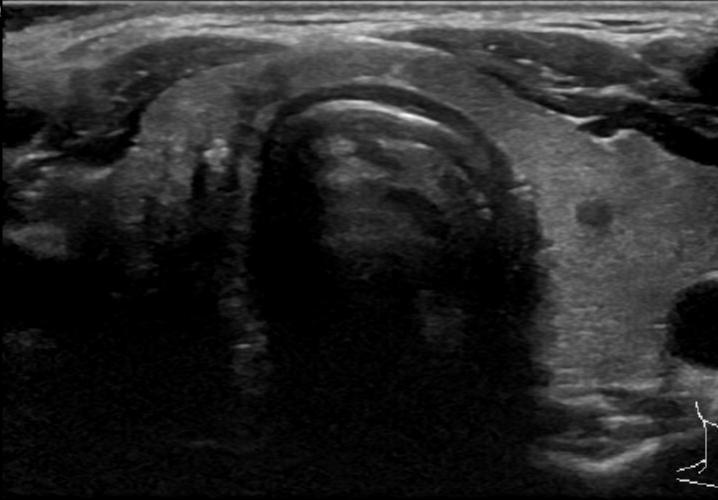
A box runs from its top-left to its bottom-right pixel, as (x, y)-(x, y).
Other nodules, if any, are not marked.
Grey-scale thyroid ultrasound image.
A nodule lies at (183, 122)-(247, 197). Malignant on biopsy.